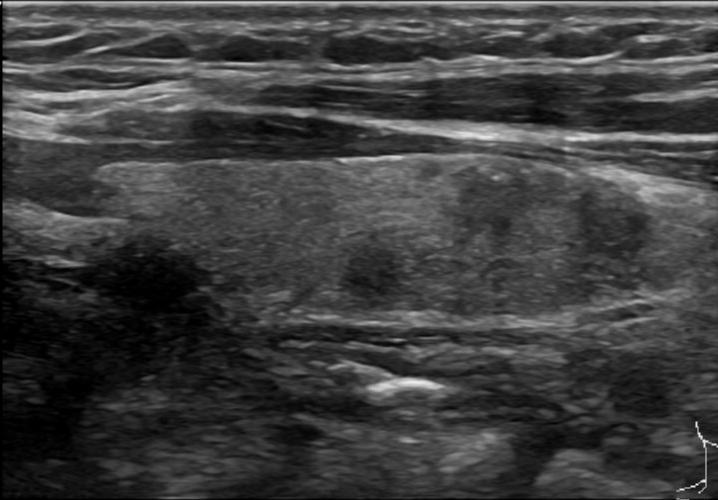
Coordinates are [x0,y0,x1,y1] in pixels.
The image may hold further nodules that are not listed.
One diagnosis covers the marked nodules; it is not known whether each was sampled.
Ultrasound of the thyroid gland, two-dimensional grey-scale view.
Findings: Two nodules, left to right, at [436,155,541,250]; [570,166,667,271].
Recorded diagnosis: Malignant (one diagnosis for the nodules together).